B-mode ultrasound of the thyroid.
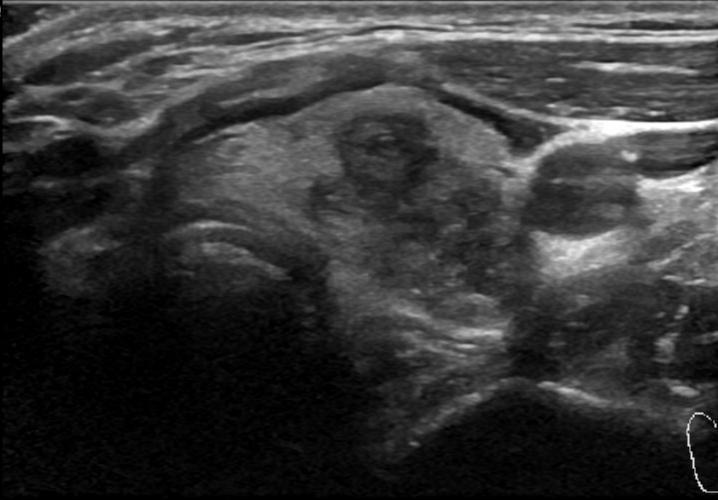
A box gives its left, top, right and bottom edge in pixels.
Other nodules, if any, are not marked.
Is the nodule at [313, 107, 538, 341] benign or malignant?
Benign on biopsy.